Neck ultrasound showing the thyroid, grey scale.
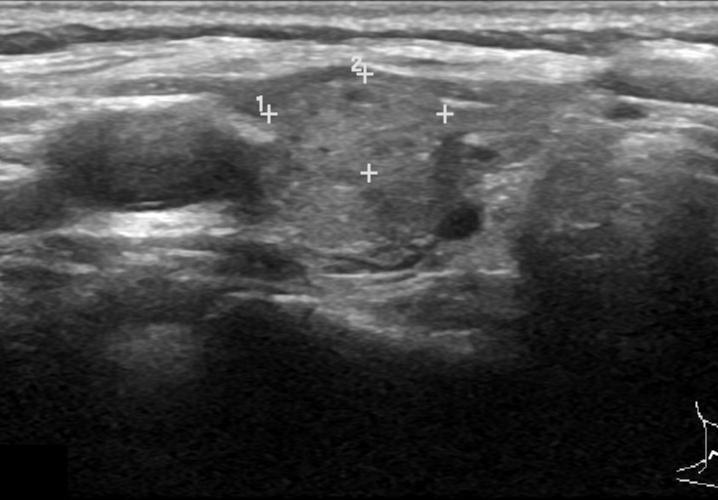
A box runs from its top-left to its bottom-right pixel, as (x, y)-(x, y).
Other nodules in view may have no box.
Location: (276, 74)-(436, 169)
Pathology: benign